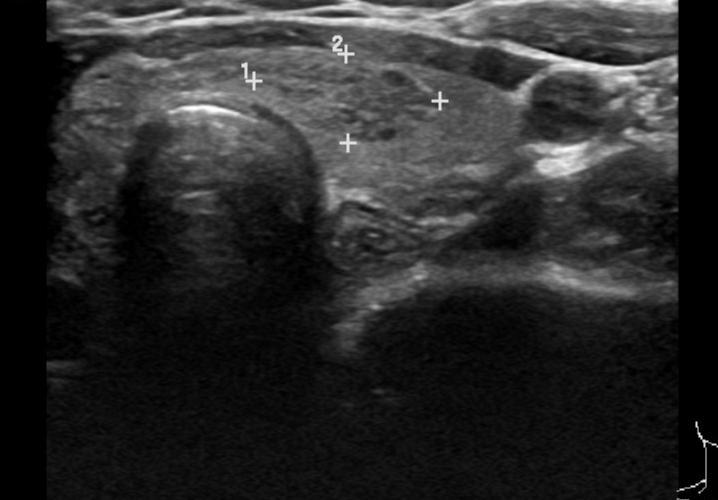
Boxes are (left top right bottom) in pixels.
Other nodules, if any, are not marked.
B-mode thyroid ultrasound.
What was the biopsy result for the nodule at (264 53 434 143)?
Benign on biopsy.